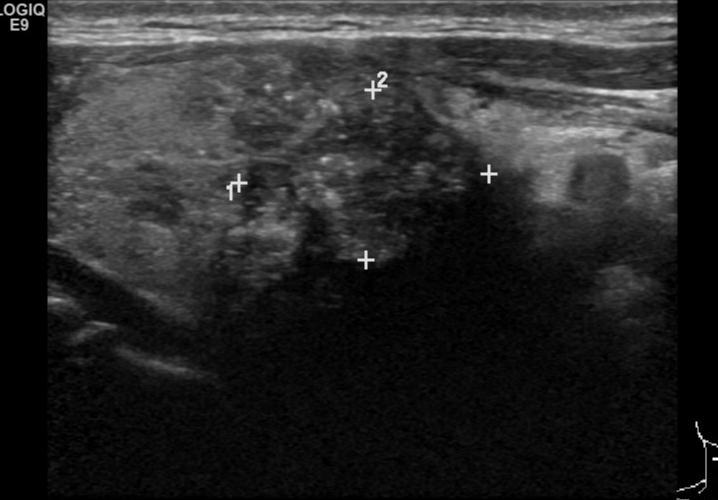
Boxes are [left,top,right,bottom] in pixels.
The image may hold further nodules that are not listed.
Thyroid sonogram, B-mode.
At [251,90,481,248] there is a thyroid nodule that proved malignant on biopsy.